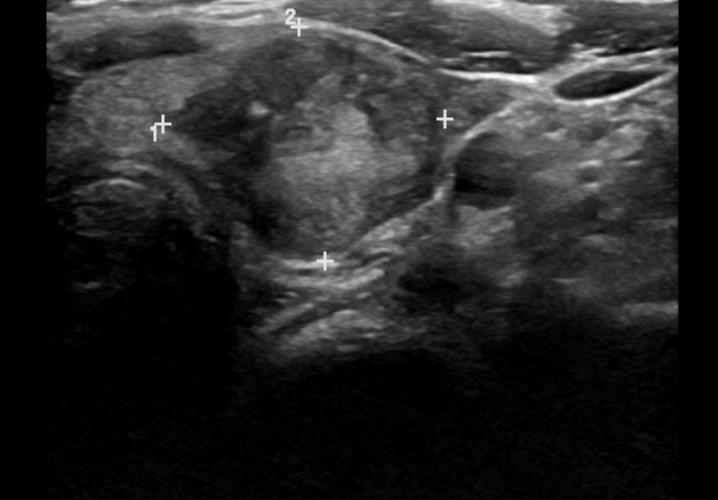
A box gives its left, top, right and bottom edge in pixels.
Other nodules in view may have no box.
B-mode ultrasound of the thyroid.
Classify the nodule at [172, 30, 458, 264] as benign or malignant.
Malignant on biopsy.